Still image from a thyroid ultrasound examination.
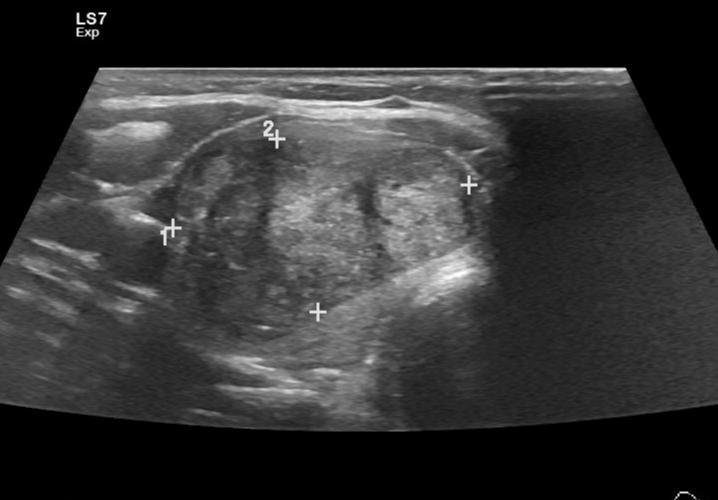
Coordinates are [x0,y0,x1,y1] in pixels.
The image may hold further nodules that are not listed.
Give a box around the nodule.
At [173,134,482,333].
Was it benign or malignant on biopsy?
Biopsy showed a malignant nodule.